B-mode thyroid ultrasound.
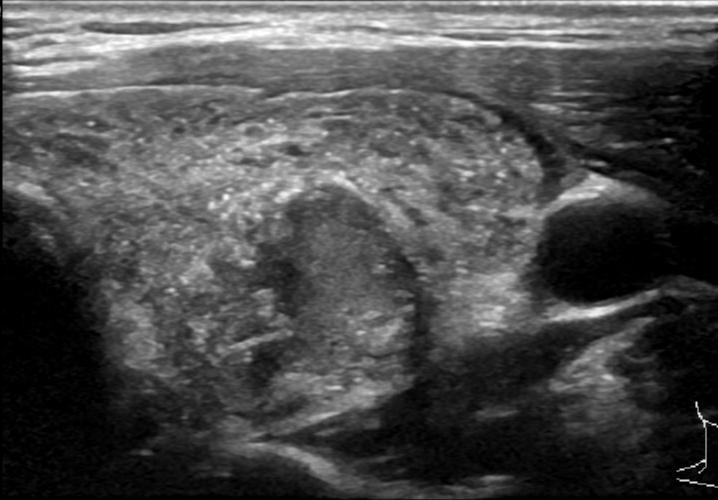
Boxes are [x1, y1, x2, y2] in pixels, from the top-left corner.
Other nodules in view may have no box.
FINDINGS
A nodule lies at [156, 167, 444, 423].
BIOPSY
Malignant nodule.